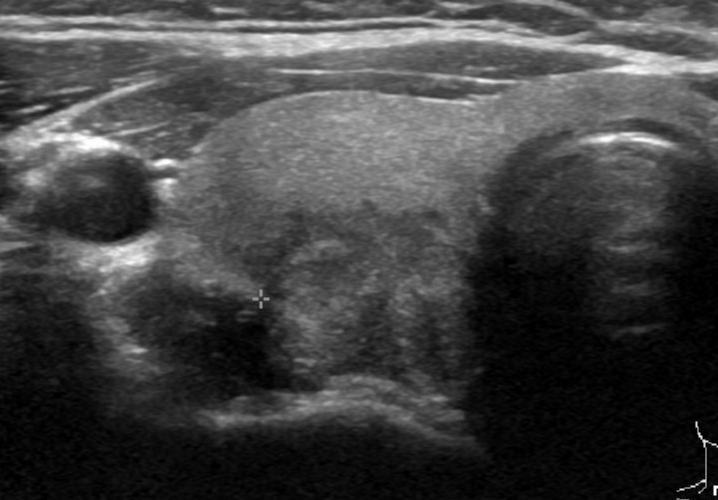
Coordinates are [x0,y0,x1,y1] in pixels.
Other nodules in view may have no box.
This is a B-mode ultrasound image of the thyroid gland.
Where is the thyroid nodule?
The nodule is at [241,191,469,375].
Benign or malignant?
Biopsy showed a malignant nodule.